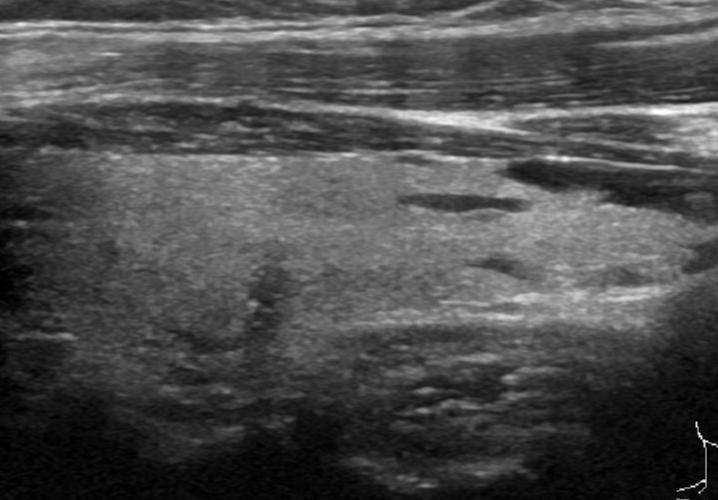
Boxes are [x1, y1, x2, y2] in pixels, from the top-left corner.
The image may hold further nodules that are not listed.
Ultrasound of the thyroid gland, two-dimensional grey-scale view.
Biopsy-proven benign nodule at [239, 250, 297, 357]. Its width is under a tenth of the image's.